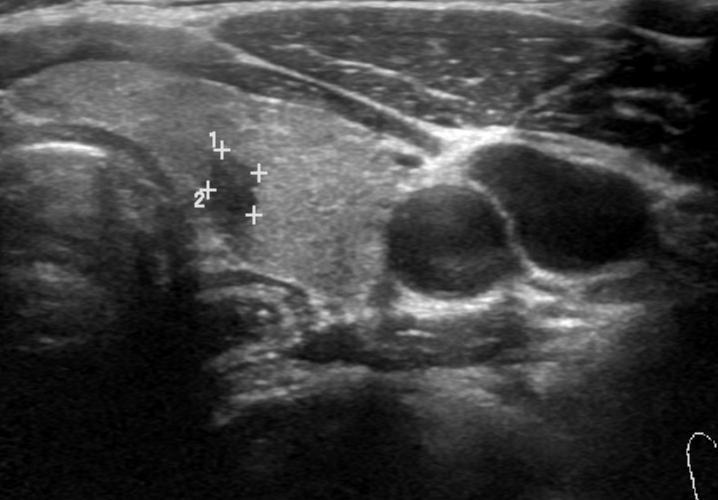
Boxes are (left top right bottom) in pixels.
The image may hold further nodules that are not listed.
Neck ultrasound showing the thyroid, grey scale.
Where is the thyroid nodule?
(208 148 256 215)
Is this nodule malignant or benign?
Malignant.